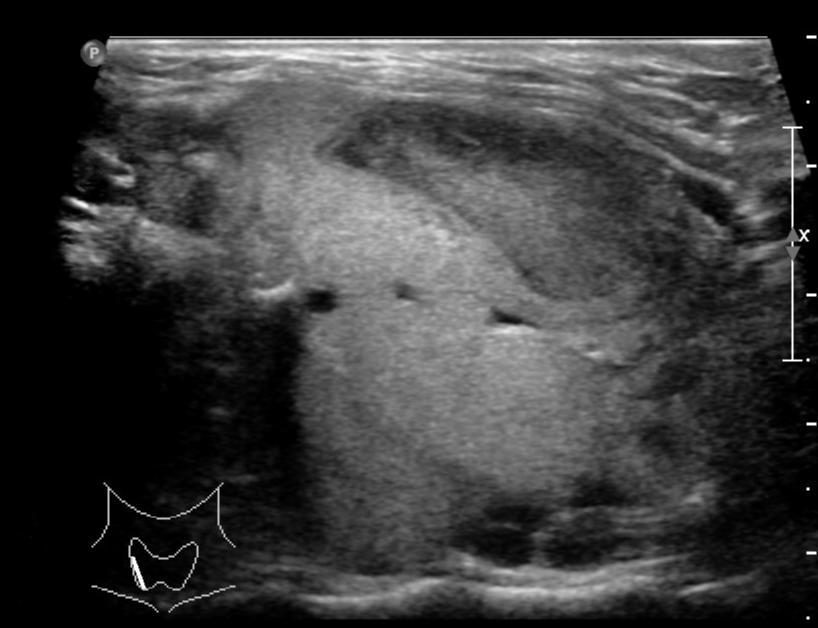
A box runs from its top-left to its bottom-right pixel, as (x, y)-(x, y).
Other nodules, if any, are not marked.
This is a B-mode ultrasound image of the thyroid gland.
A thyroid nodule occupies (306, 92)-(675, 311). It was malignant on biopsy.